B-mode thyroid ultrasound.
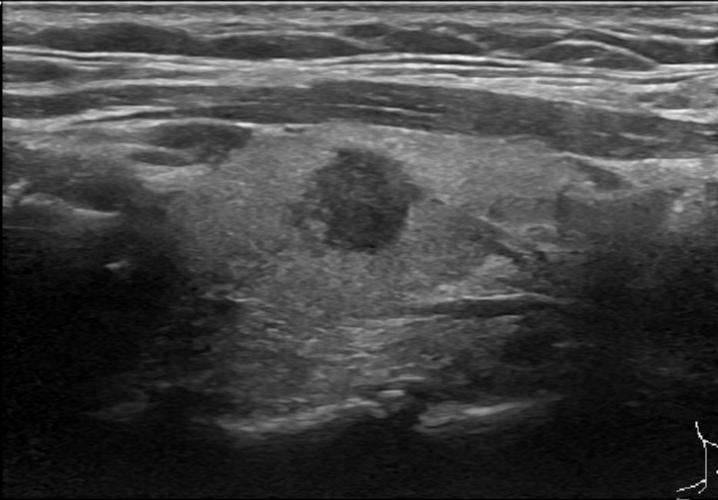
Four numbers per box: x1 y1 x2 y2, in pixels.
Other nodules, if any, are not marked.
Location: (288 135 433 262)
Pathology: malignant